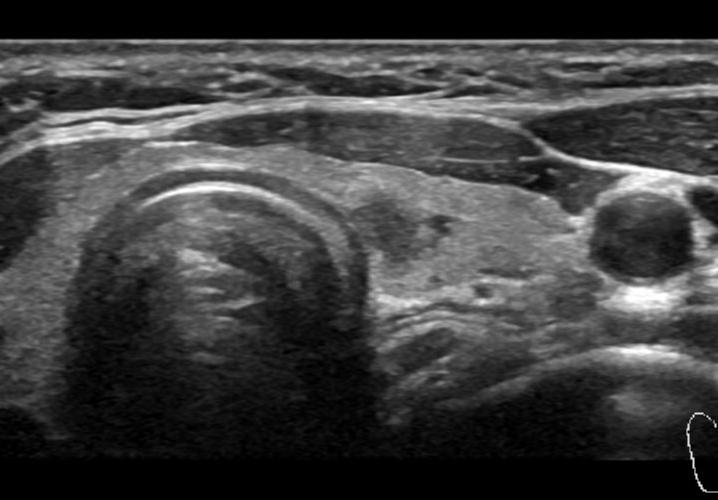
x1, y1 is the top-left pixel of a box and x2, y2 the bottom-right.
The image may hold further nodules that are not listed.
This is a B-mode ultrasound image of the thyroid gland.
Findings: There is a thyroid nodule at (x1=344 y1=174 x2=453 y2=271).
Pathology: Malignant.